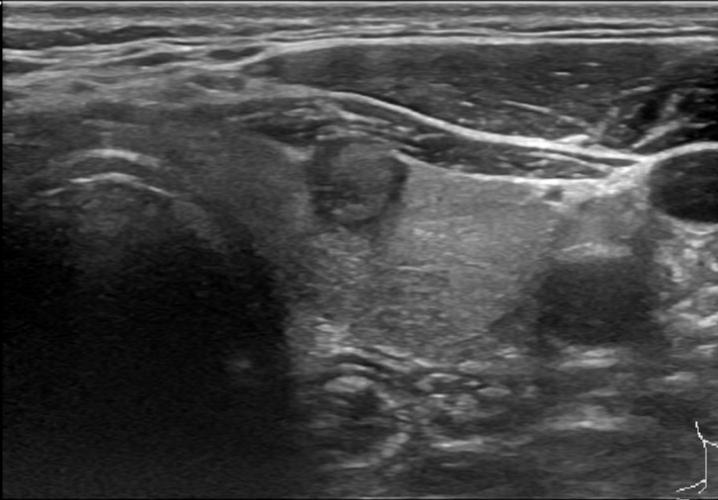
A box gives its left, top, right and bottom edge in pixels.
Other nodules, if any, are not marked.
B-mode ultrasound of the thyroid.
biopsy: malignant
nodule box: [293, 126, 416, 236]